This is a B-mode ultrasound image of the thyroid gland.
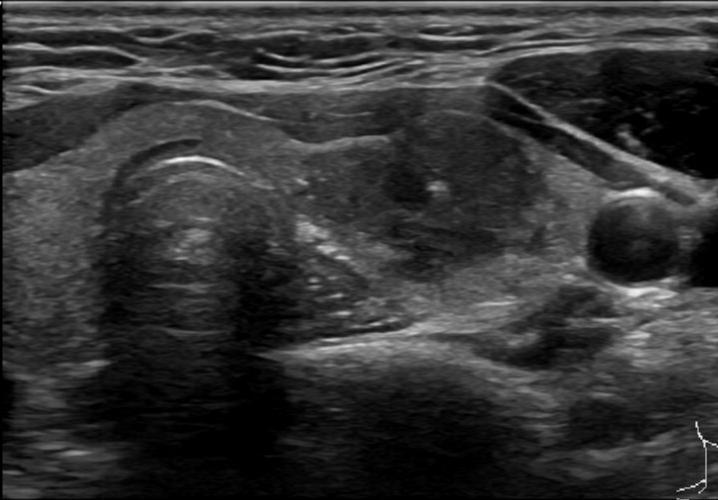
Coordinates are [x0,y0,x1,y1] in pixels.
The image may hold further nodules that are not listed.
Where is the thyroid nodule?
The nodule is at [301,105,549,290].
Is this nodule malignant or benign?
Malignant.